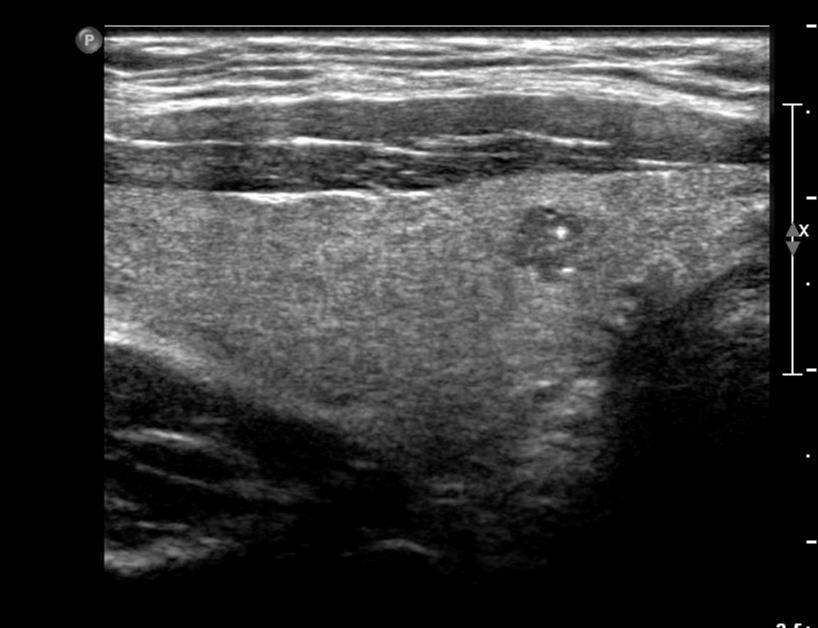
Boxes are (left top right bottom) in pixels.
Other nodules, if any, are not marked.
Still image from a thyroid ultrasound examination.
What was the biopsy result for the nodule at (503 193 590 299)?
Malignant.